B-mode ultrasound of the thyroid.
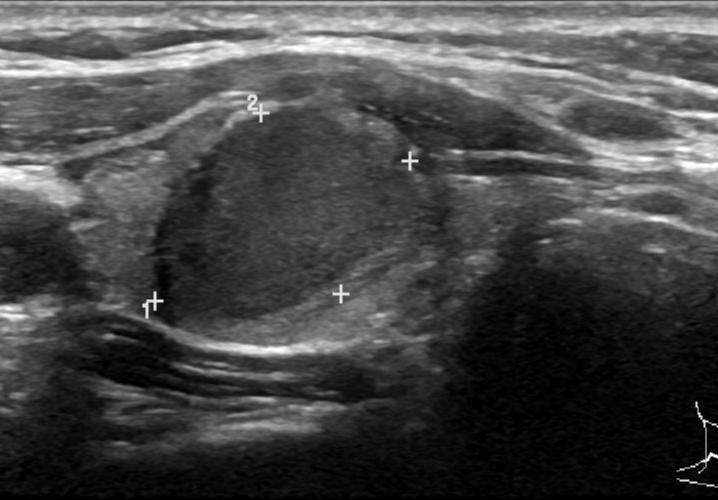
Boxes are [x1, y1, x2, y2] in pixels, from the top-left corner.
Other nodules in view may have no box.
nodule box: [143, 94, 416, 329]
biopsy: benign